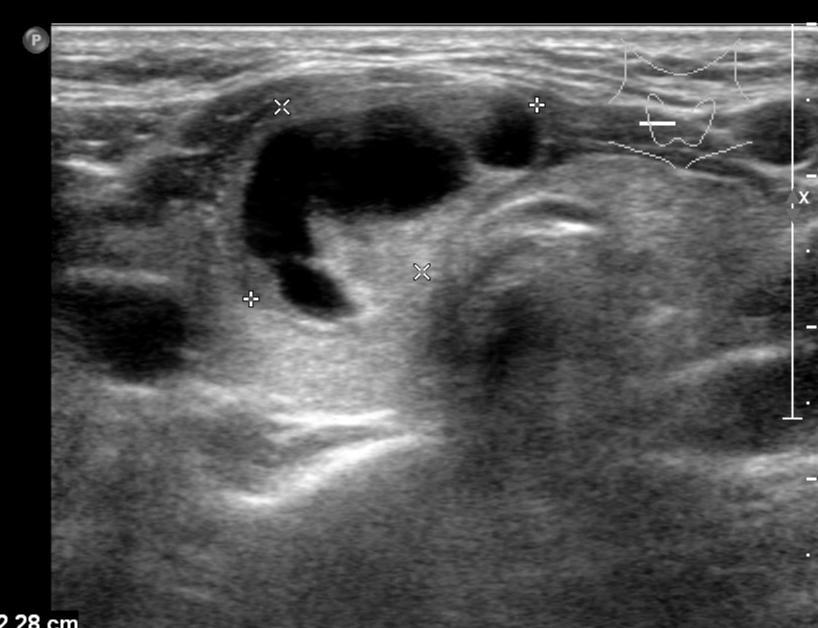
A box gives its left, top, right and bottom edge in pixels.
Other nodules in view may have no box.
B-mode thyroid ultrasound.
Nodule: [216, 93, 570, 336]
Biopsy result: benign